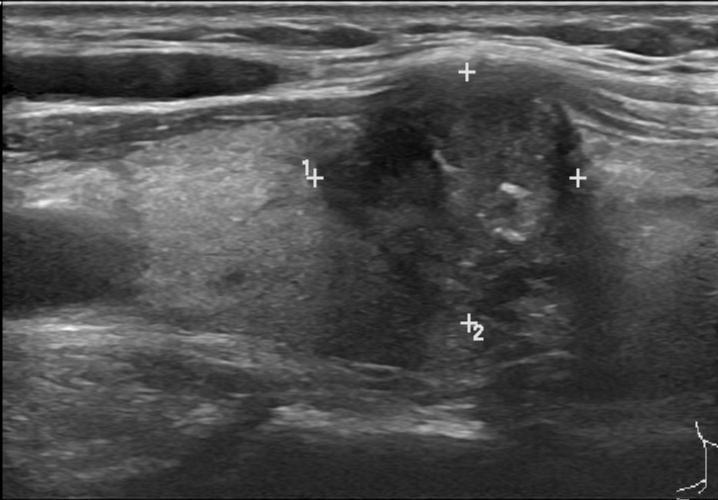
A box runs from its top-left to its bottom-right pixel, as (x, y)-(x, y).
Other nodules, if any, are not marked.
This is a B-mode ultrasound image of the thyroid gland.
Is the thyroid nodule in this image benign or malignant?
Biopsy showed a malignant nodule.
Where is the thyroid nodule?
(315, 76)-(579, 314)